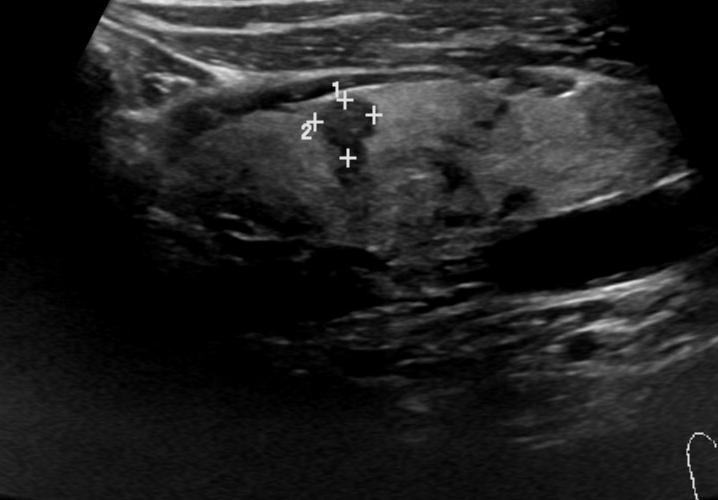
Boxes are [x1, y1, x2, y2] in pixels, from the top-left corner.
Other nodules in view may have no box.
B-mode thyroid ultrasound.
{"nodules": [{"box": [315, 93, 372, 155]}], "biopsy": "benign"}